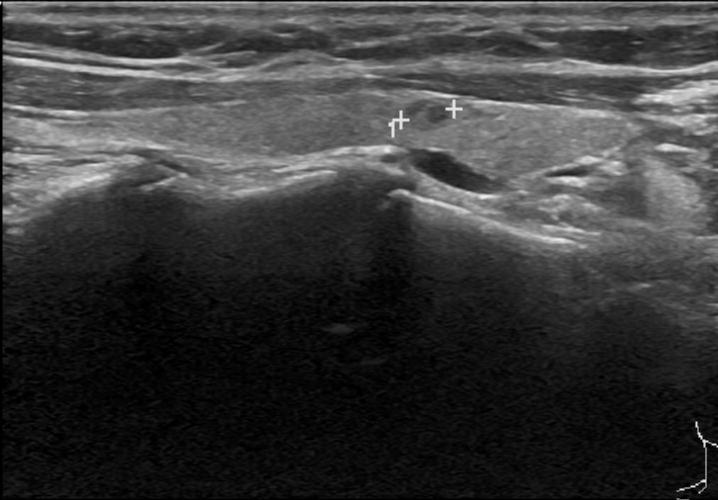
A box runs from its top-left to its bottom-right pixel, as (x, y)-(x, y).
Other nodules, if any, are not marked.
Still image from a thyroid ultrasound examination.
Ultrasound: A thyroid nodule occupies (403, 91)-(454, 133).
Biopsy: Benign.